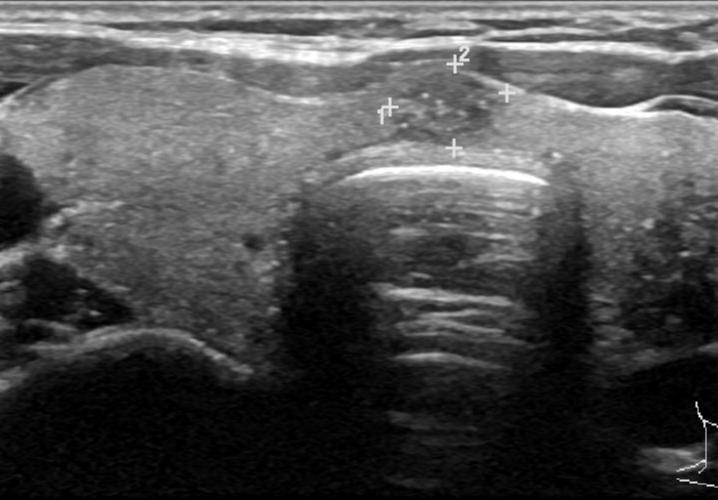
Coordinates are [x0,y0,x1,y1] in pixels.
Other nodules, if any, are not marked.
Thyroid sonogram, B-mode.
A thyroid nodule is seen at [396,66,500,143]. Its width is about an eighth of the image's. Biopsy result: malignant.